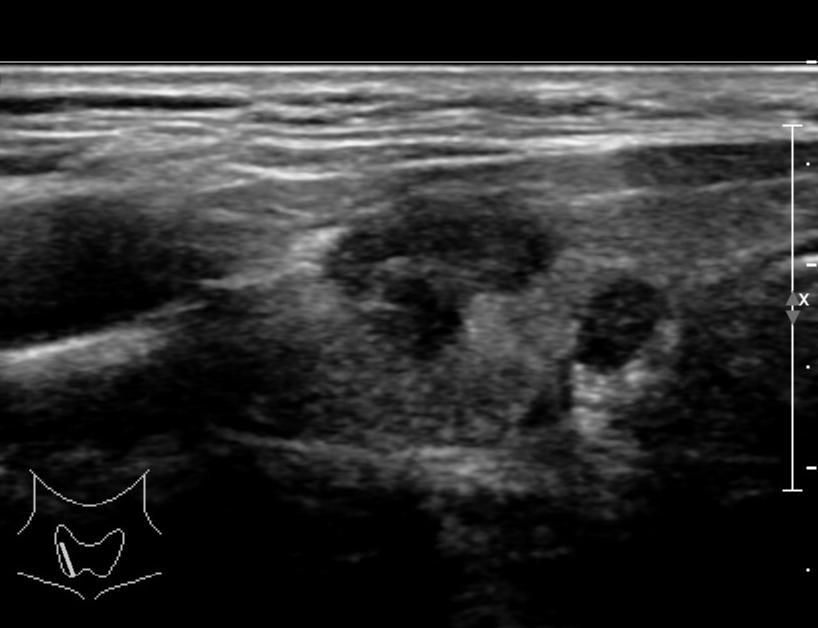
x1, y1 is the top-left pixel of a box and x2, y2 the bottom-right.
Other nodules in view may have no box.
Ultrasound of the thyroid gland, two-dimensional grey-scale view.
The nodule is at (x1=314 y1=188 x2=573 y2=380). Biopsy showed it to be malignant.